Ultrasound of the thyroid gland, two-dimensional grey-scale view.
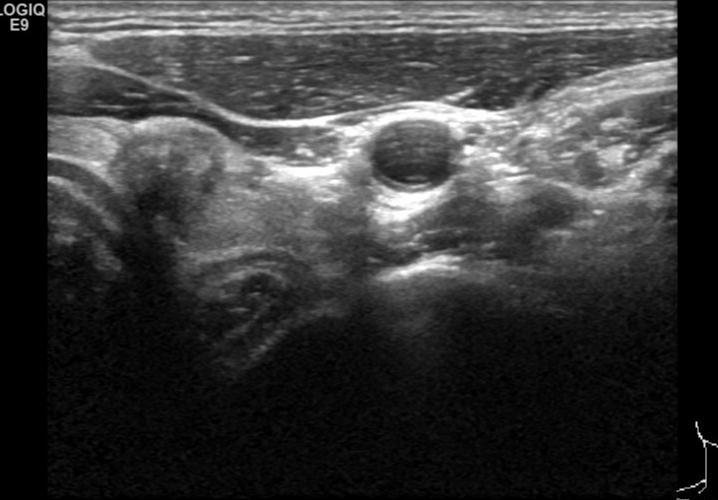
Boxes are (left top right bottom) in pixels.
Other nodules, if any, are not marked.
A malignant thyroid nodule, confirmed by biopsy, at (108 116 242 235). It spans about a fifth of the image width.